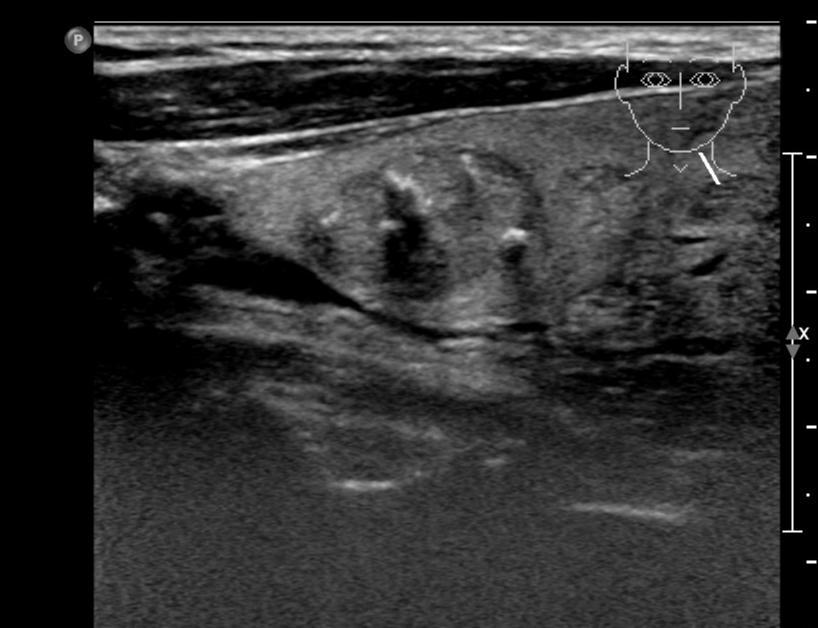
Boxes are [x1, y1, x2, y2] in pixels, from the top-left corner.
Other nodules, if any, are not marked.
Neck ultrasound showing the thyroid, grey scale.
A thyroid nodule occupies [302, 149, 543, 295]. Biopsy confirmed a benign nodule.